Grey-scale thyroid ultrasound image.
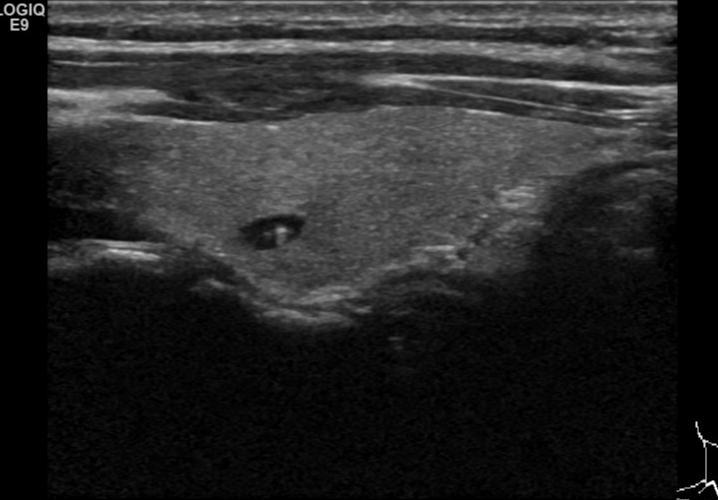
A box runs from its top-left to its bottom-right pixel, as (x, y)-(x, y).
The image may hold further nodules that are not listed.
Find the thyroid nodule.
At (236, 207)-(312, 258).
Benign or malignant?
Benign on biopsy.